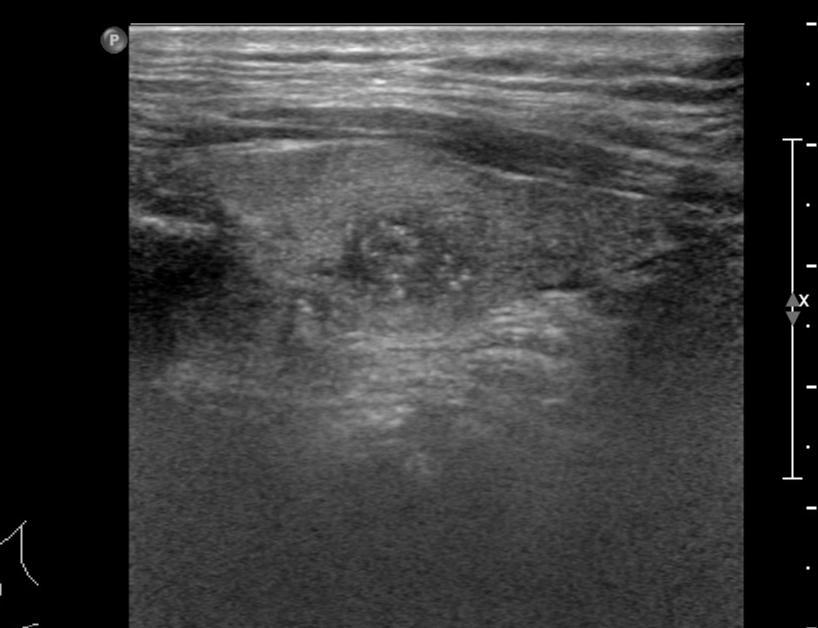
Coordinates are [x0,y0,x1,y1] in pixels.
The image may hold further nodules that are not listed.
Ultrasound of the thyroid gland, two-dimensional grey-scale view.
Biopsy-proven malignant nodule at [333,207,482,307].